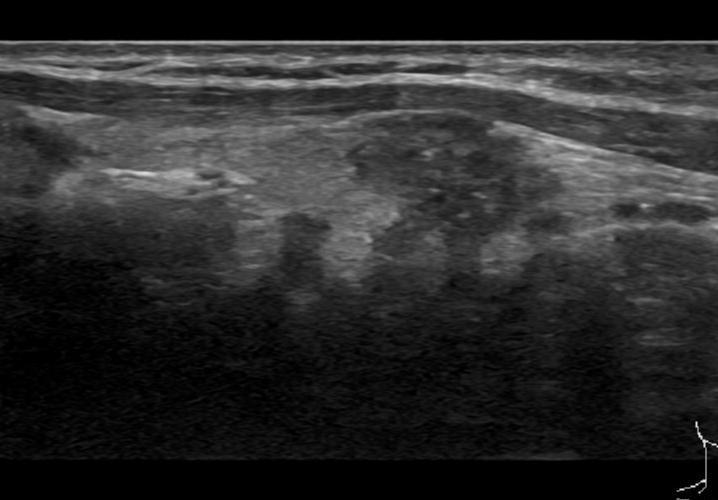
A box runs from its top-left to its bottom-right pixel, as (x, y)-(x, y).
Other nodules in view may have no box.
B-mode ultrasound of the thyroid.
Biopsy-proven malignant nodule at (337, 107)-(559, 267).